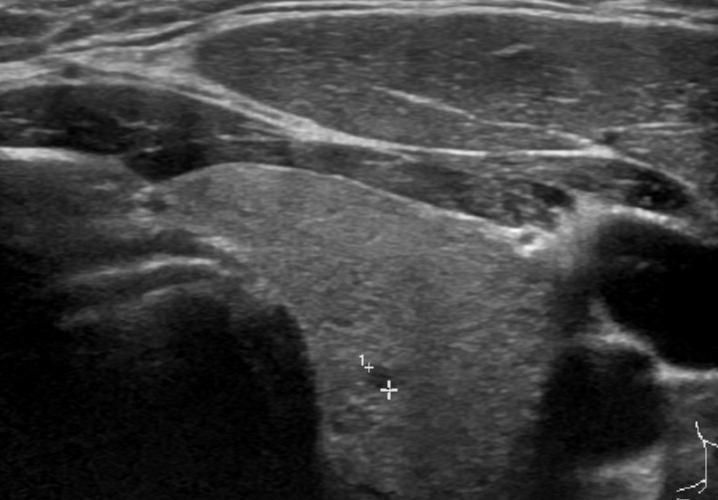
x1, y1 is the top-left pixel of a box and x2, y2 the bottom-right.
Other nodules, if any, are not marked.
Neck ultrasound showing the thyroid, grey scale.
Thyroid nodule at (x1=372 y1=359 x2=389 y2=389). Biopsy result: benign.